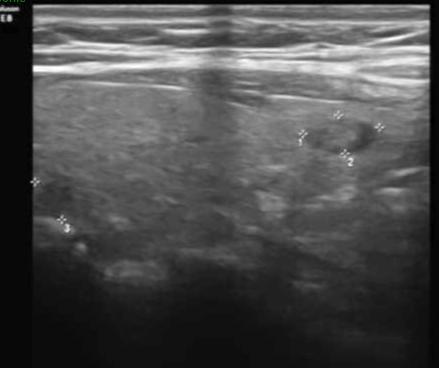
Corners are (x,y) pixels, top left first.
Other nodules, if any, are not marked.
Ultrasound of the thyroid gland, two-dimensional grey-scale view.
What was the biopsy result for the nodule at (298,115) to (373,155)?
Benign.